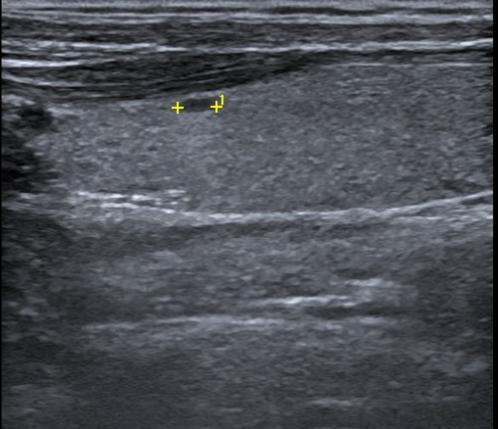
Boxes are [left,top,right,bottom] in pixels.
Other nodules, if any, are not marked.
Still image from a thyroid ultrasound examination.
Pathology: benign
Location: [179,93,212,115]